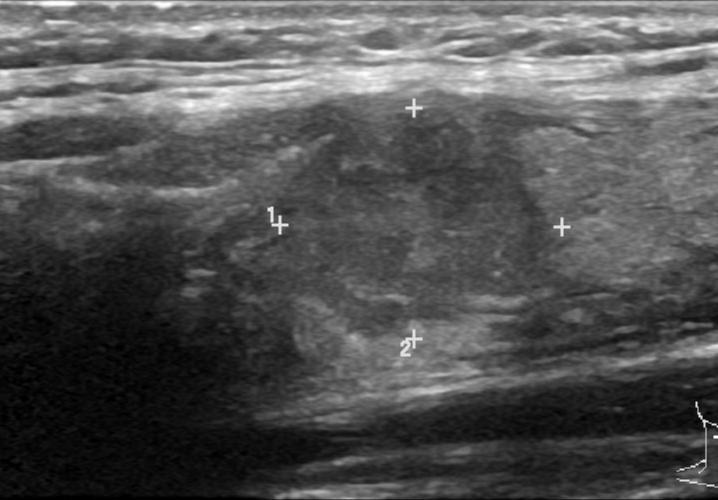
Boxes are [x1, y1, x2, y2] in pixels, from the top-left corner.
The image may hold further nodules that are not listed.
B-mode thyroid ultrasound.
Finding: A thyroid nodule occupies [280, 121, 555, 335]. It spans about two fifths of the image width.
Outcome: Malignant.